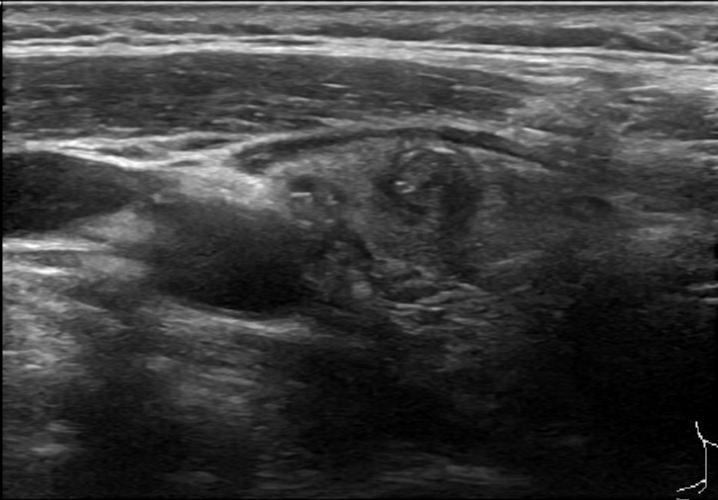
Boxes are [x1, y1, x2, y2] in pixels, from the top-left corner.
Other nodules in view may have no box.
Thyroid sonogram, B-mode.
{"nodules": [{"box": [370, 138, 493, 239]}], "biopsy": "malignant"}